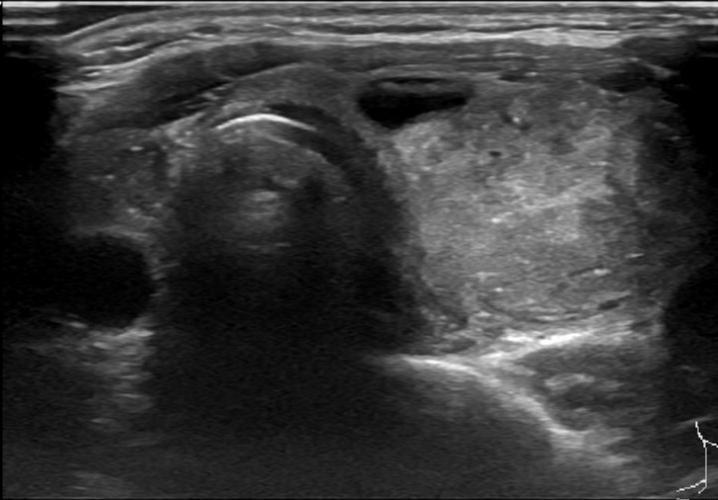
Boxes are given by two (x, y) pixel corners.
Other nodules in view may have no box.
Thyroid sonogram, B-mode.
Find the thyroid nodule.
At (343, 66)-(477, 139).
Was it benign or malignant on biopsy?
Biopsy showed a benign nodule.